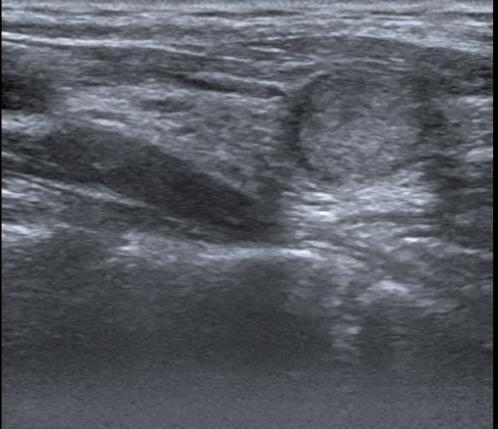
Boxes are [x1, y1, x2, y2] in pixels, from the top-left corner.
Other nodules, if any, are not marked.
Ultrasound of the thyroid gland, two-dimensional grey-scale view.
A thyroid nodule is seen at [272, 56, 449, 195]. The biopsy-confirmed diagnosis is malignant.